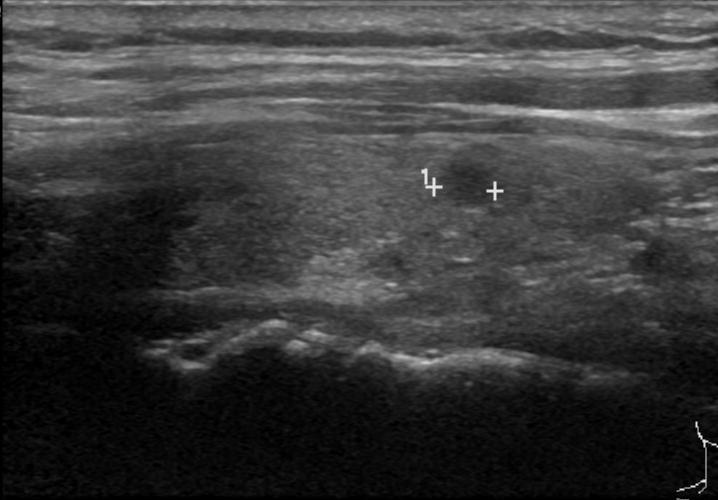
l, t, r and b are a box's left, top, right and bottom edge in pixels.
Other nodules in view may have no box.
This is a B-mode ultrasound image of the thyroid gland.
nodule box: (l=436, t=158, r=496, b=208)
biopsy: benign